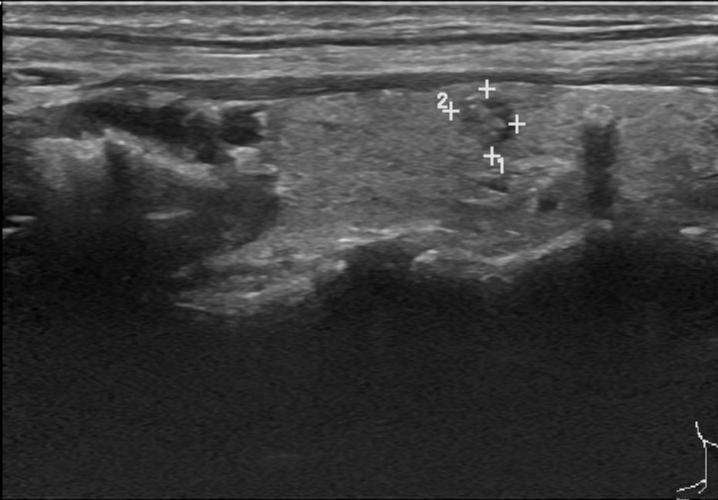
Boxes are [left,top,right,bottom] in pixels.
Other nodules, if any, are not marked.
Ultrasound of the thyroid gland, two-dimensional grey-scale view.
Biopsy-proven malignant nodule at [458,94,513,147].